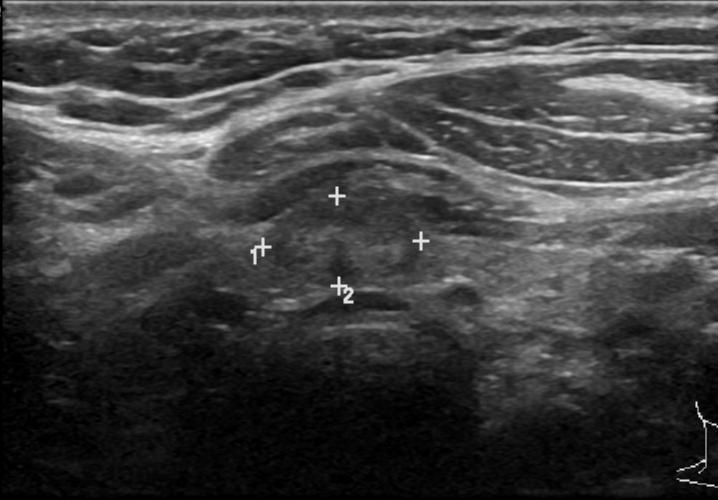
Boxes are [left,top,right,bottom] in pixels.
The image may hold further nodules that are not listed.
B-mode ultrasound of the thyroid.
A thyroid nodule occupies [269,193,417,289]. Biopsy showed it to be benign.